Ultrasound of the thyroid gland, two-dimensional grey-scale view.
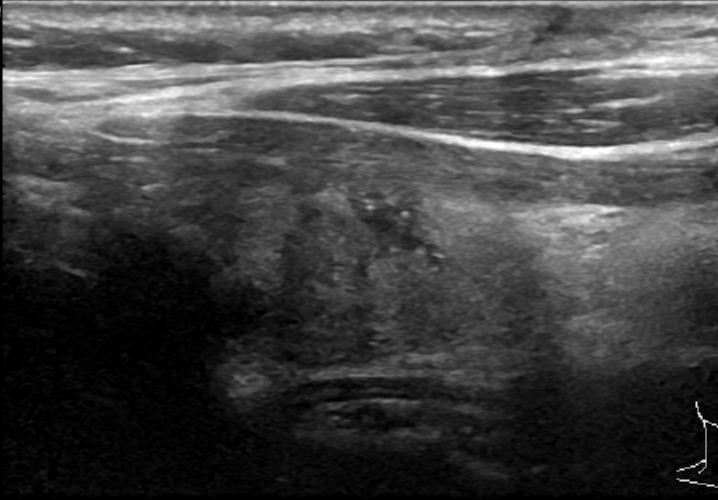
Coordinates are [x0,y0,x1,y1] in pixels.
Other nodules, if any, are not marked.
Location: [332,172,453,279]
Pathology: malignant